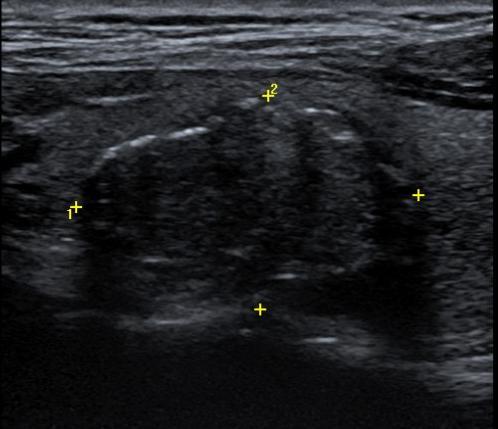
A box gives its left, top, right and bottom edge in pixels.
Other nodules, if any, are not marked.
Grey-scale thyroid ultrasound image.
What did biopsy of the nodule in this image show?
Biopsy showed a malignant nodule.
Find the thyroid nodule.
The nodule is at [72, 94, 412, 293].